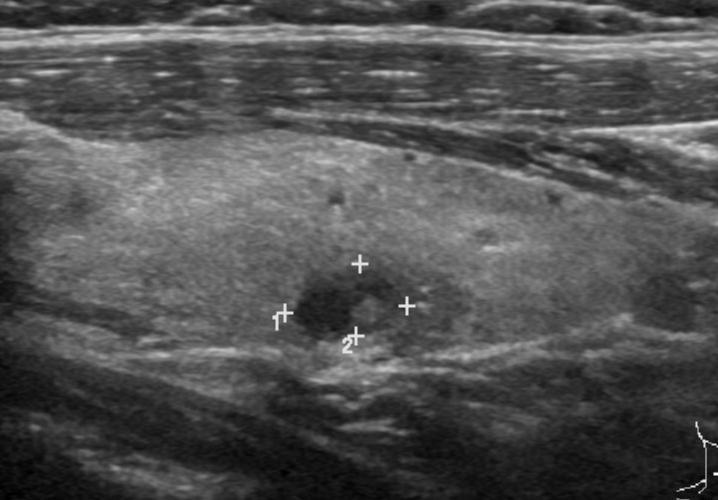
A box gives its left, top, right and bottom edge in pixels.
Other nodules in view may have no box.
Still image from a thyroid ultrasound examination.
FINDINGS
A nodule lies at [284, 261, 402, 340].
BIOPSY
Malignant.